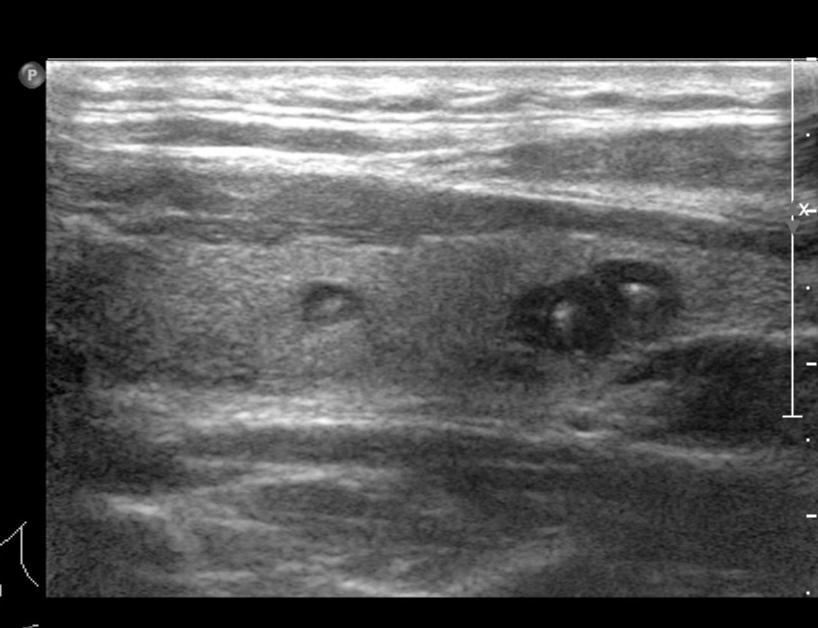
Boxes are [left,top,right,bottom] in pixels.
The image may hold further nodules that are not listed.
B-mode thyroid ultrasound.
{"nodules": [{"box": [505,256,679,369]}], "biopsy": "benign"}